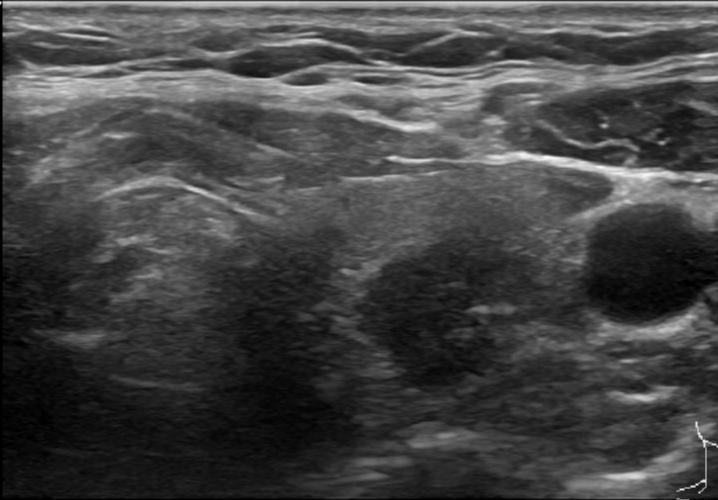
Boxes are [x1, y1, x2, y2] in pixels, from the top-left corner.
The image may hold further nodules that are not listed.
Ultrasound of the thyroid gland, two-dimensional grey-scale view.
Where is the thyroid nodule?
[356, 224, 566, 395]
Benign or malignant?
Malignant on biopsy.